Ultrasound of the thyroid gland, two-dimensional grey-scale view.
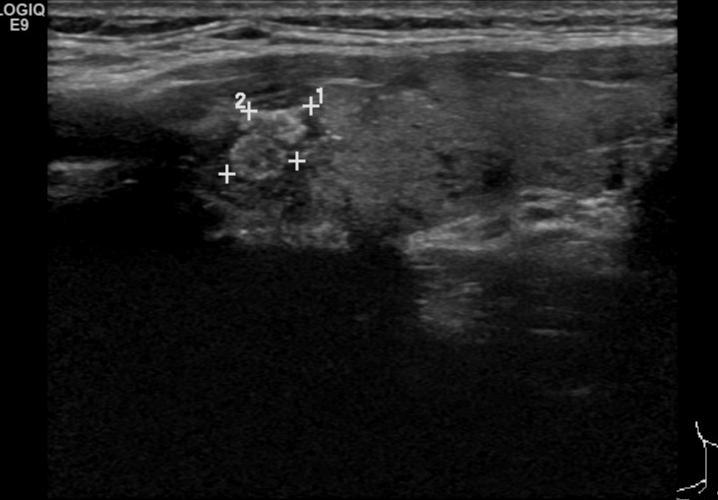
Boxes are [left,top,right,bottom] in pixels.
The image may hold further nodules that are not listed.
There is a thyroid nodule at [224,105,319,184]. Its width is about an eighth of the image's. The biopsy-confirmed diagnosis is malignant.